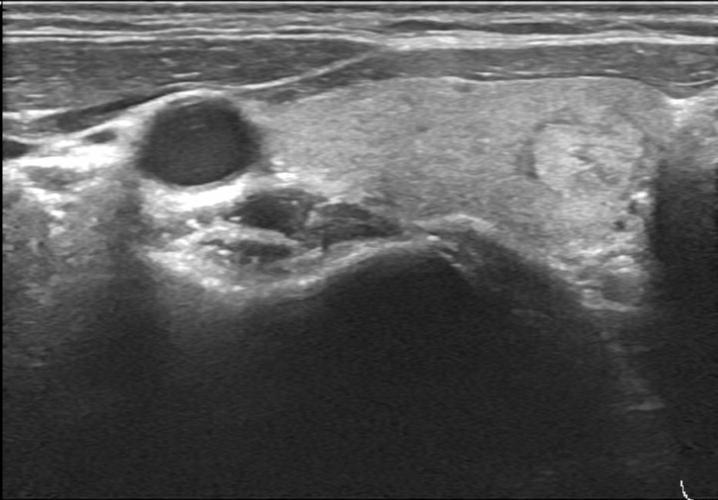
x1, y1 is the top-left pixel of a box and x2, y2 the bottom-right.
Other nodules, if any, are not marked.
This is a B-mode ultrasound image of the thyroid gland.
There is a thyroid nodule at (x1=511 y1=93 x2=662 y2=203). It spans about a fifth of the image width. Biopsy showed it to be benign.